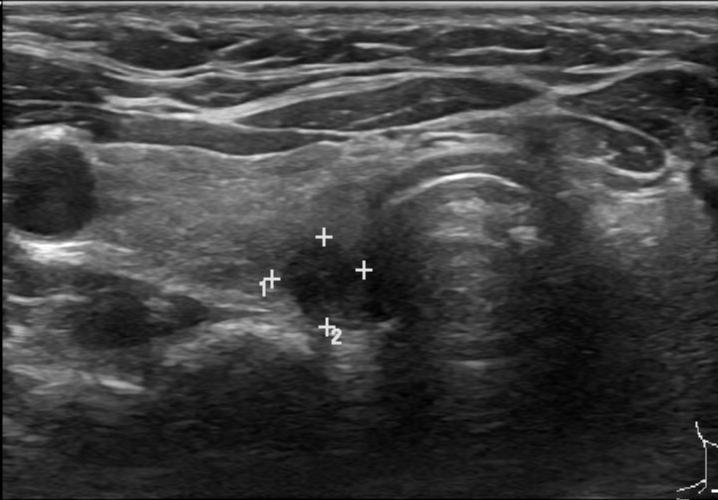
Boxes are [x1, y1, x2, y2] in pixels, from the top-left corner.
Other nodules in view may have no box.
Grey-scale thyroid ultrasound image.
{"nodules": [{"box": [276, 239, 353, 324]}], "biopsy": "malignant"}